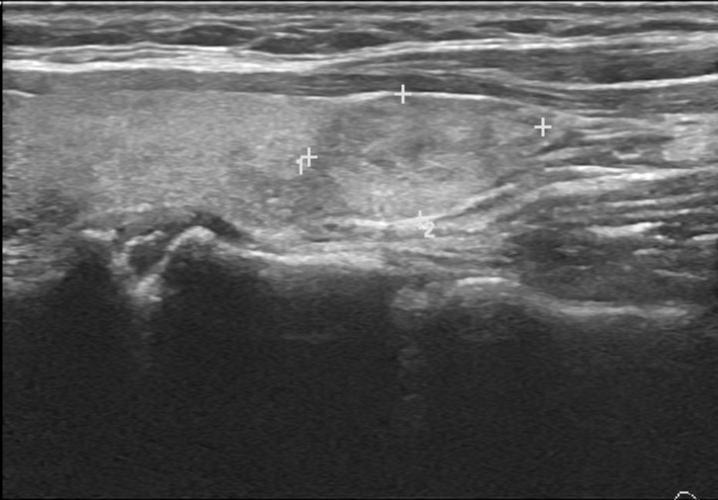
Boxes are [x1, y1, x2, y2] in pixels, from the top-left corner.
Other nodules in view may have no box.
Thyroid sonogram, B-mode.
{"nodules": [{"box": [308, 97, 538, 217]}], "biopsy": "benign"}